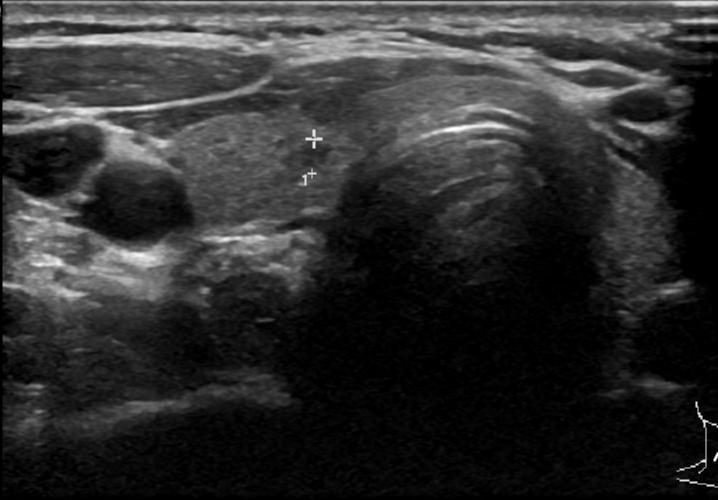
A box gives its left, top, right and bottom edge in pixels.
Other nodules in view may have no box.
Ultrasound of the thyroid gland, two-dimensional grey-scale view.
Finding: Thyroid nodule at [292, 82, 366, 133].
Outcome: Malignant.